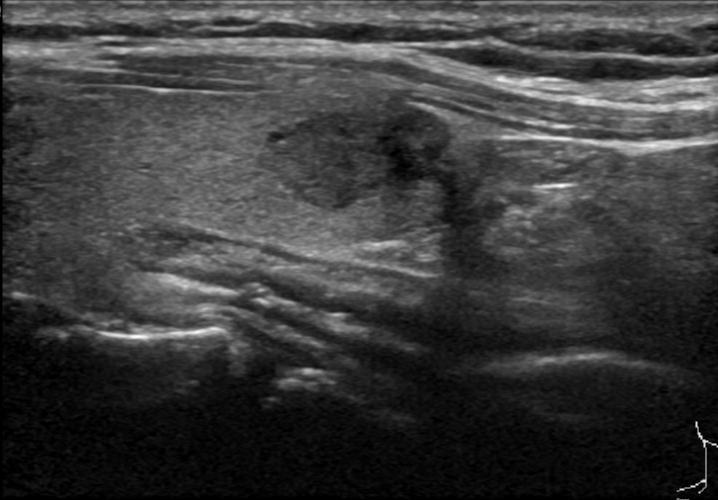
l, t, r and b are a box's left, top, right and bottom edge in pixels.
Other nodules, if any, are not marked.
B-mode ultrasound of the thyroid.
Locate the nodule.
The nodule is at (l=371, t=101, r=458, b=199).
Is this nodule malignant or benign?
Malignant.